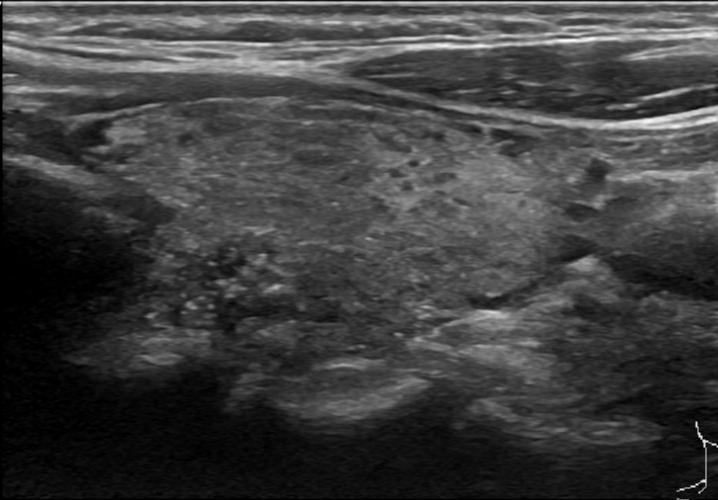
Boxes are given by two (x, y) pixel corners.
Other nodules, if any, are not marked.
This is a B-mode ultrasound image of the thyroid gland.
FINDINGS
A thyroid nodule occupies (145, 226)-(284, 346).
BIOPSY
Malignant.